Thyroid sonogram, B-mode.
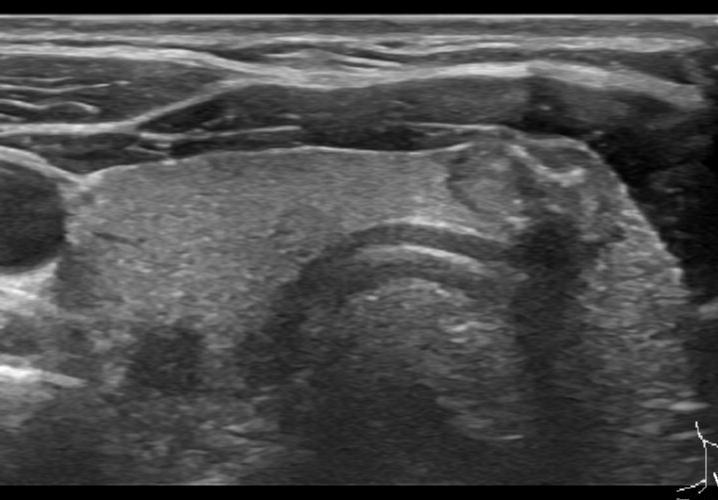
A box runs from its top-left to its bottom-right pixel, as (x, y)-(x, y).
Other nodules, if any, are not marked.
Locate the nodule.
The nodule is at (444, 126)-(619, 244).
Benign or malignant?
Malignant on biopsy.